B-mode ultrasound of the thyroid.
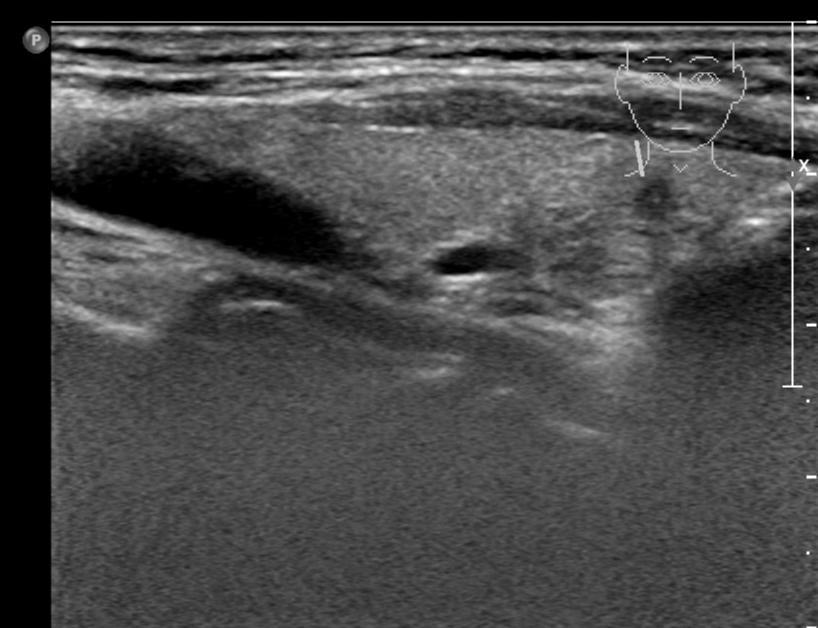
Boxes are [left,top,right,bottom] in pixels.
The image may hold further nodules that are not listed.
FINDINGS
Thyroid nodule at [514,171,661,308]. Its width is about a sixth of the image's.
BIOPSY
Benign nodule.